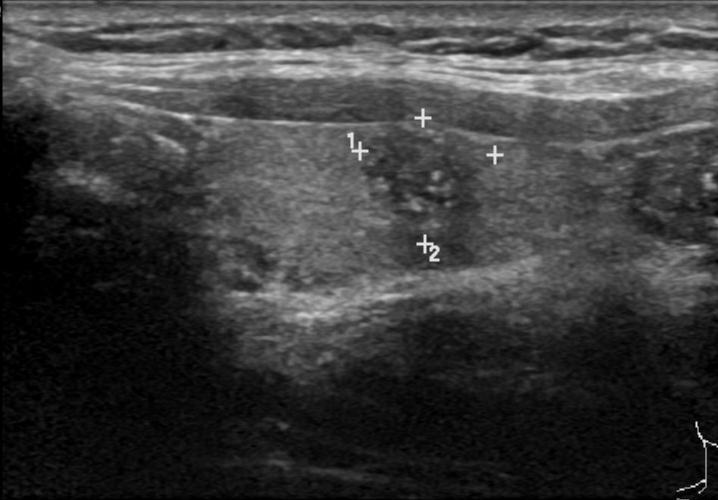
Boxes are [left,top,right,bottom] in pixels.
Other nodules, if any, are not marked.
B-mode thyroid ultrasound.
Finding: Thyroid nodule at [356,121,486,235].
Outcome: Malignant nodule.